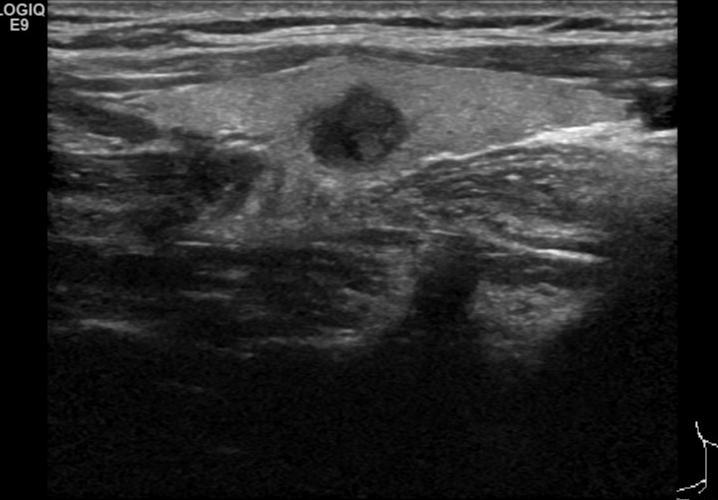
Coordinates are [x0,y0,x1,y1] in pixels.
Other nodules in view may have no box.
Grey-scale thyroid ultrasound image.
Location: [295,73,412,174]
Pathology: malignant